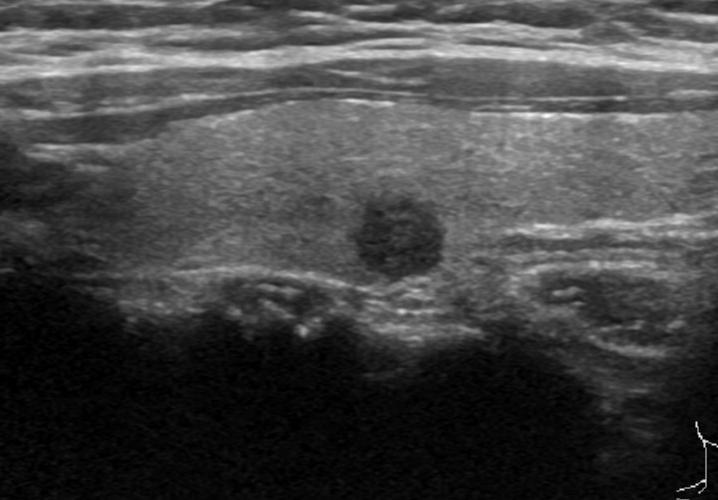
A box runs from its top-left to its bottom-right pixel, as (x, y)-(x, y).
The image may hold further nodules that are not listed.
Still image from a thyroid ultrasound examination.
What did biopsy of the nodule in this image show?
Malignant.
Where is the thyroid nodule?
(335, 184)-(460, 290)